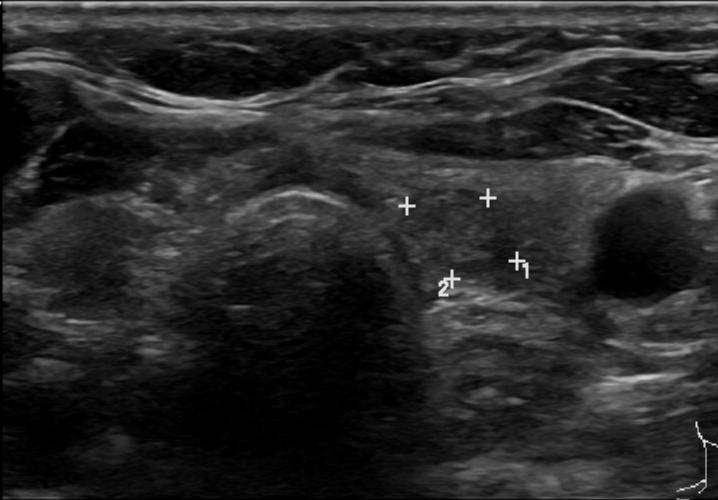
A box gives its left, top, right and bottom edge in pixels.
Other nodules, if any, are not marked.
Grey-scale thyroid ultrasound image.
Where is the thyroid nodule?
[409, 187, 509, 283]
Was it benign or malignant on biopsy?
Biopsy showed a benign nodule.